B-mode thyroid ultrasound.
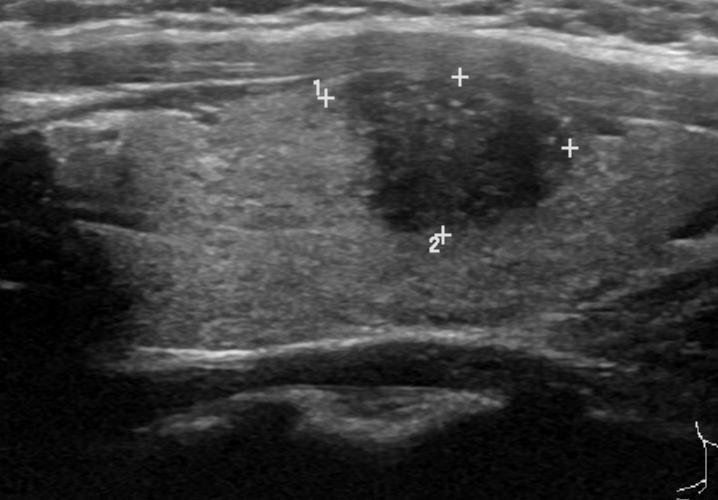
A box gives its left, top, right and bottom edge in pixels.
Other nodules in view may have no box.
A malignant thyroid nodule, confirmed by biopsy, at [332, 65, 578, 242].